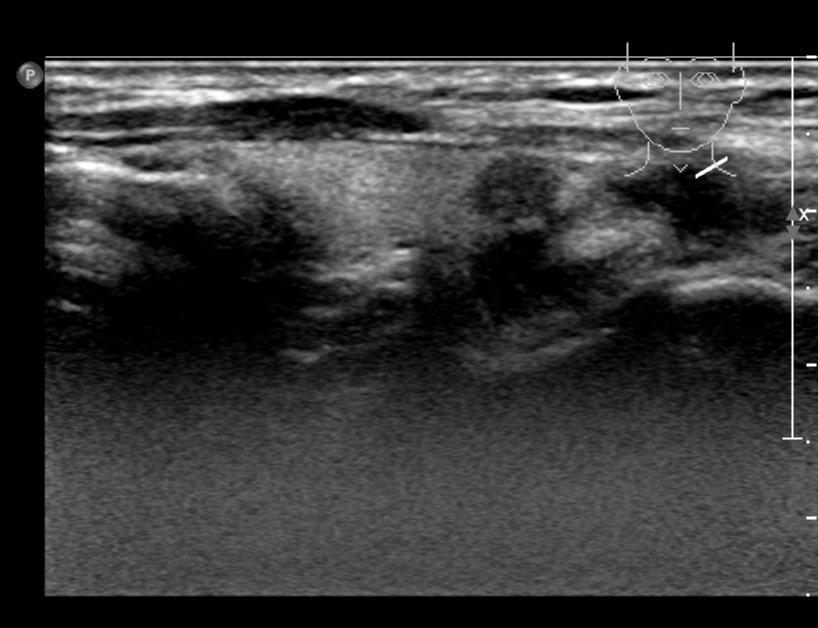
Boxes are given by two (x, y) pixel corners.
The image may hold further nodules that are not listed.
Ultrasound of the thyroid gland, two-dimensional grey-scale view.
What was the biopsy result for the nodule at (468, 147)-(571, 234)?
Malignant.